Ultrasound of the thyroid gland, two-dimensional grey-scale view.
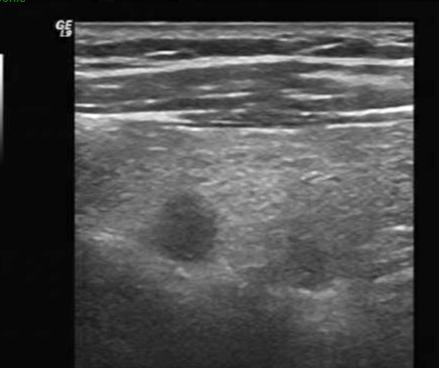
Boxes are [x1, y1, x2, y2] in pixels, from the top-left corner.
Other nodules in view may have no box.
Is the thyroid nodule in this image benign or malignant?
It was malignant on biopsy.
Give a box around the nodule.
[142, 182, 220, 267]